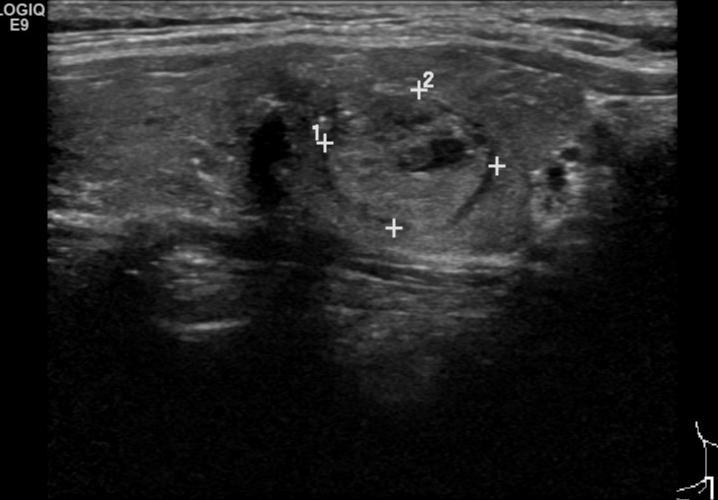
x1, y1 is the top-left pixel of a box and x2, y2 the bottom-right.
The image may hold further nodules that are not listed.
Ultrasound of the thyroid gland, two-dimensional grey-scale view.
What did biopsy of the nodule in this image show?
Benign on biopsy.
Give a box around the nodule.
At (x1=323 y1=79 x2=496 y2=237).